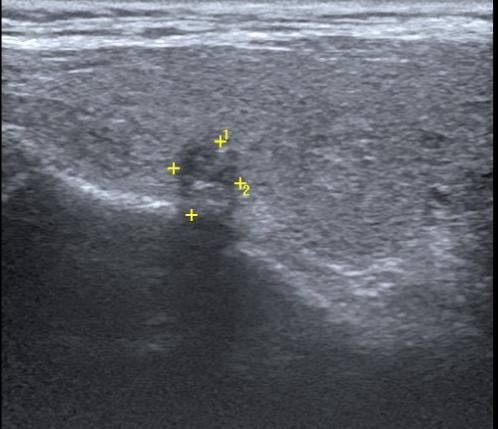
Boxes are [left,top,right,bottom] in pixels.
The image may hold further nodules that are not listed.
B-mode thyroid ultrasound.
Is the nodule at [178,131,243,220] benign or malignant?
Malignant on biopsy.